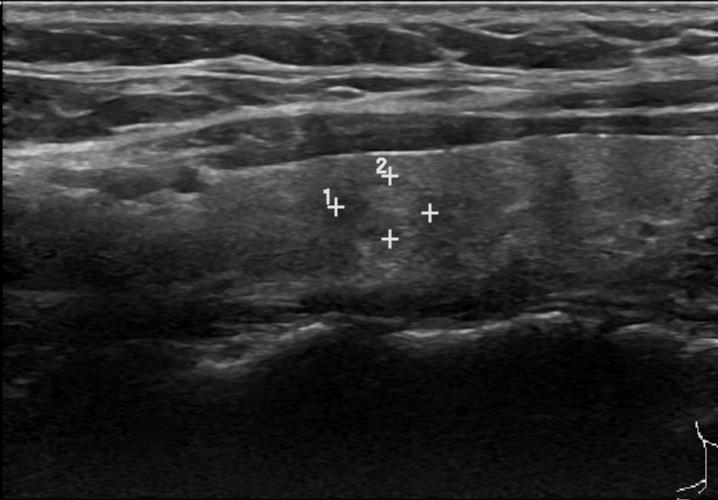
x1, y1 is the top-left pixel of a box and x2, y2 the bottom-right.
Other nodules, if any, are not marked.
Grey-scale thyroid ultrasound image.
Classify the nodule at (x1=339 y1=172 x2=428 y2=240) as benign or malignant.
Benign.